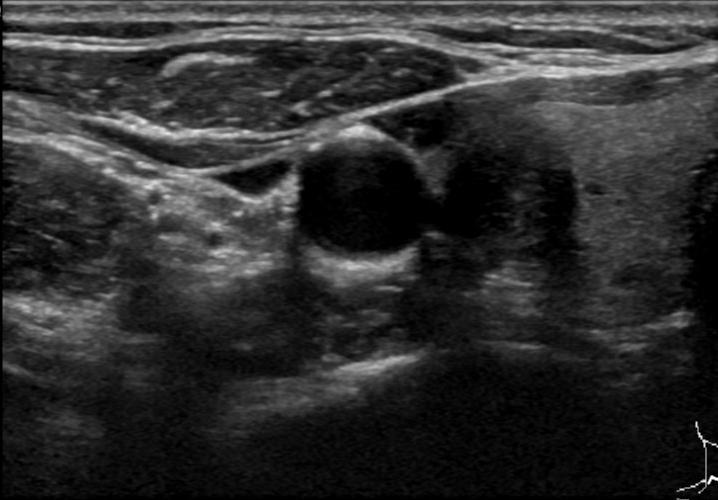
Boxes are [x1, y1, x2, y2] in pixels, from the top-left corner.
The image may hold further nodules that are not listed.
Neck ultrasound showing the thyroid, grey scale.
{"nodules": [{"box": [423, 103, 593, 280]}], "biopsy": "malignant"}